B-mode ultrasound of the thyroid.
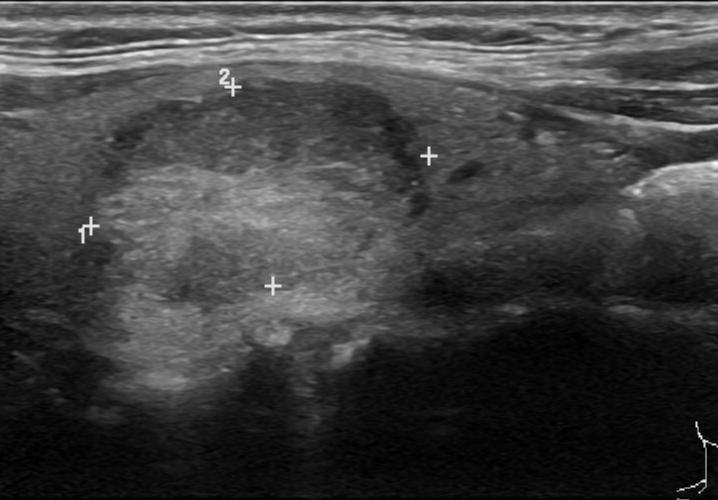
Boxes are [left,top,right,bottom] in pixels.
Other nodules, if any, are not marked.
Nodule: [83,90,444,311]
Biopsy result: malignant